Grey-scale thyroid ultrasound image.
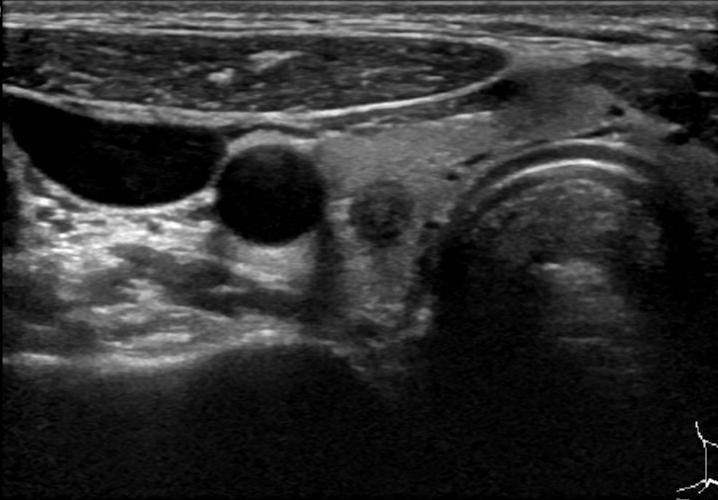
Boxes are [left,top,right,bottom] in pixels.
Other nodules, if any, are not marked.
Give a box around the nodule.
The nodule is at [345,170,424,262].
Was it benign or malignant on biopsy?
Malignant on biopsy.